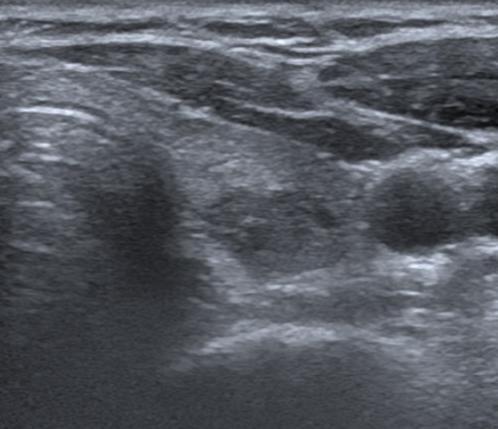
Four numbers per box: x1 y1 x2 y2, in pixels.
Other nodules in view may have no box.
Still image from a thyroid ultrasound examination.
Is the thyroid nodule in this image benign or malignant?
It was benign on biopsy.
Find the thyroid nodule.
(197 177 348 283)